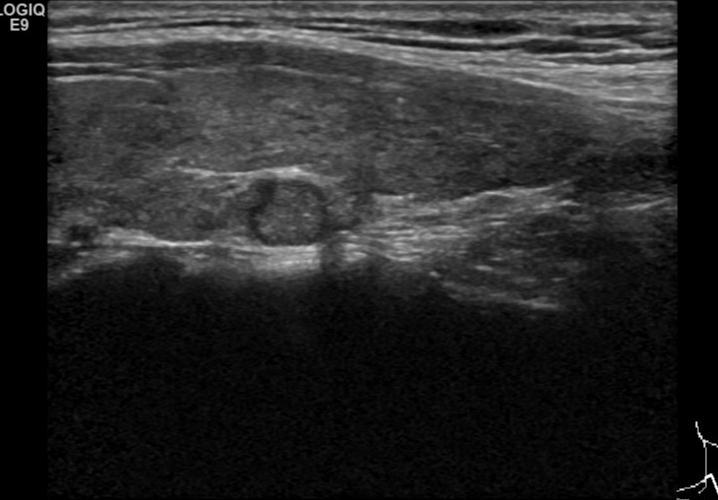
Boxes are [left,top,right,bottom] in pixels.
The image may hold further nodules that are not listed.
Neck ultrasound showing the thyroid, grey scale.
FINDINGS
The nodule is at [240,166,338,254].
BIOPSY
Benign nodule.